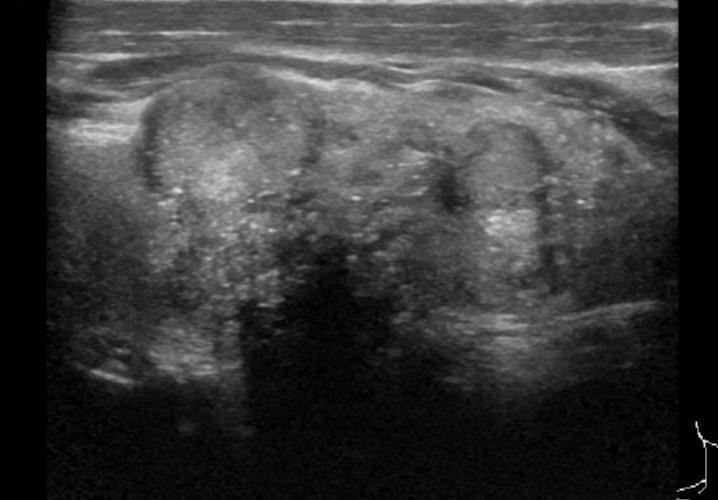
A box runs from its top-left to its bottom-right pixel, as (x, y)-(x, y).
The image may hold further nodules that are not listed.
Thyroid sonogram, B-mode.
Ultrasound: Thyroid nodule at (132, 54)-(569, 295).
Biopsy: Malignant nodule.